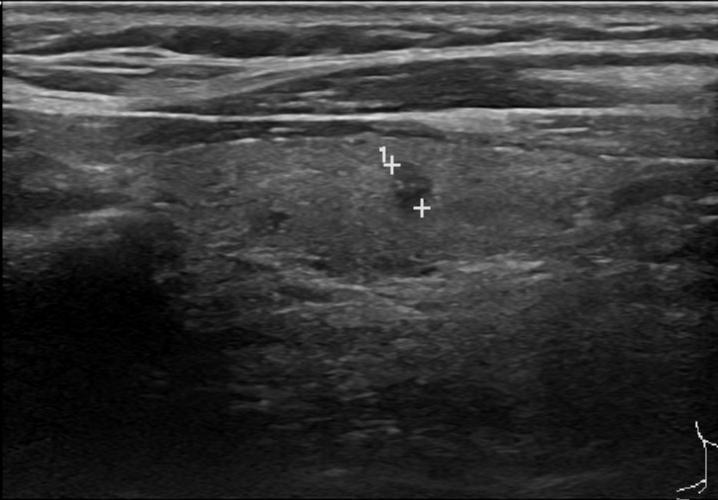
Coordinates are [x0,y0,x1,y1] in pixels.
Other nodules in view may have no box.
B-mode ultrasound of the thyroid.
Ultrasound: Thyroid nodule at [388,160,438,208].
Biopsy: Malignant nodule.